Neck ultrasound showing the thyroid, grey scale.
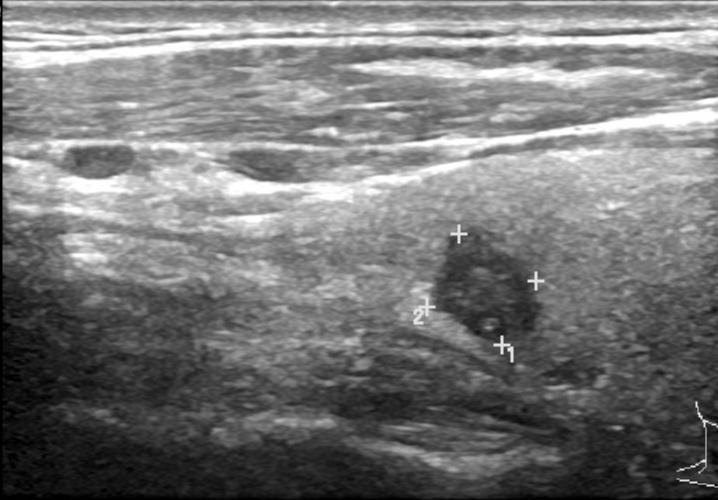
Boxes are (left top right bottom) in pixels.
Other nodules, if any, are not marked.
Malignant nodule (biopsy-confirmed): (428 231 537 339).